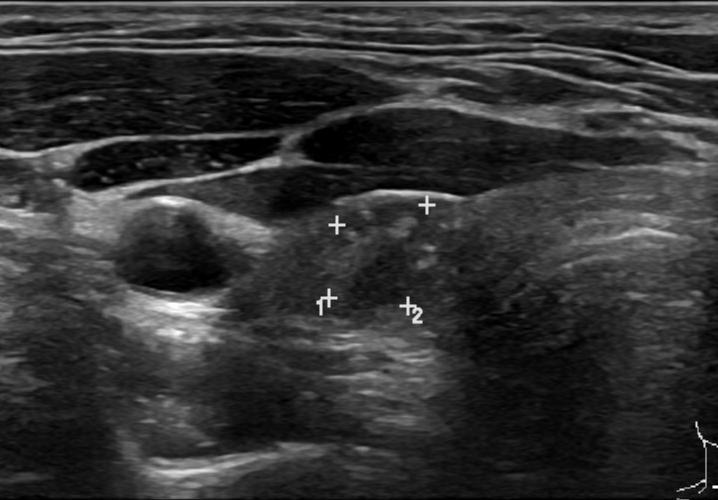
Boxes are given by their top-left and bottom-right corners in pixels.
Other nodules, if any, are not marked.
Still image from a thyroid ultrasound examination.
Biopsy-proven malignant nodule at (311,196) to (441,318). Its width is about a sixth of the image's.